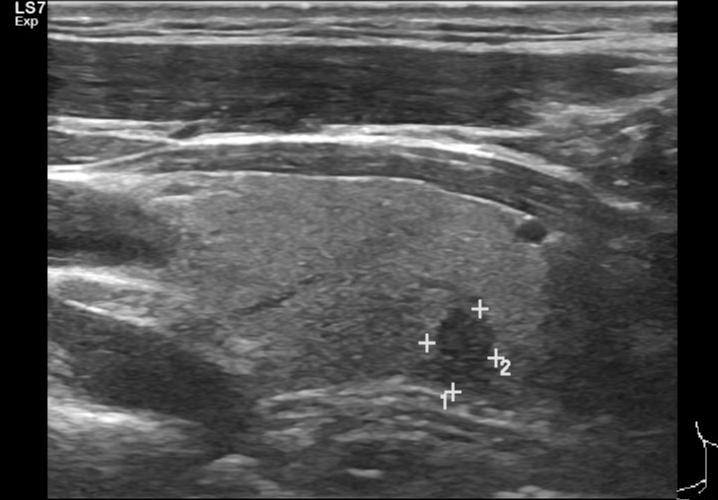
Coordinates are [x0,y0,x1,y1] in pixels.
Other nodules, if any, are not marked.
Thyroid sonogram, B-mode.
Thyroid nodule at [434,290,502,389]. Biopsy confirmed a malignant nodule.